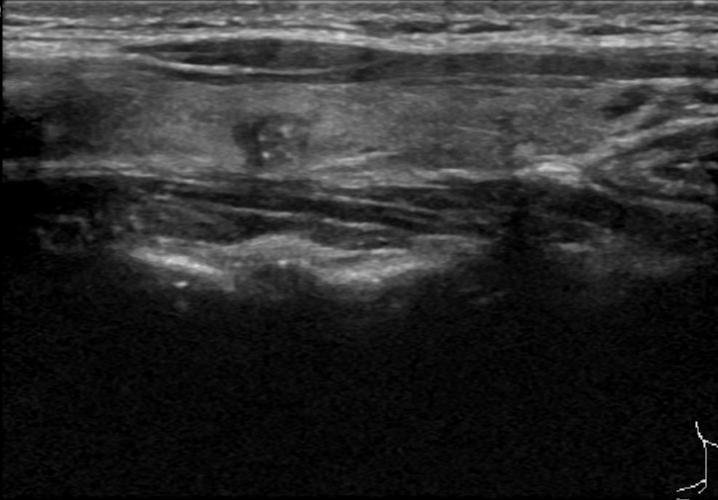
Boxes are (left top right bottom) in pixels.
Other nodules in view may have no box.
B-mode ultrasound of the thyroid.
Findings: A thyroid nodule is seen at (228 105 320 168).
Pathology: Malignant nodule.